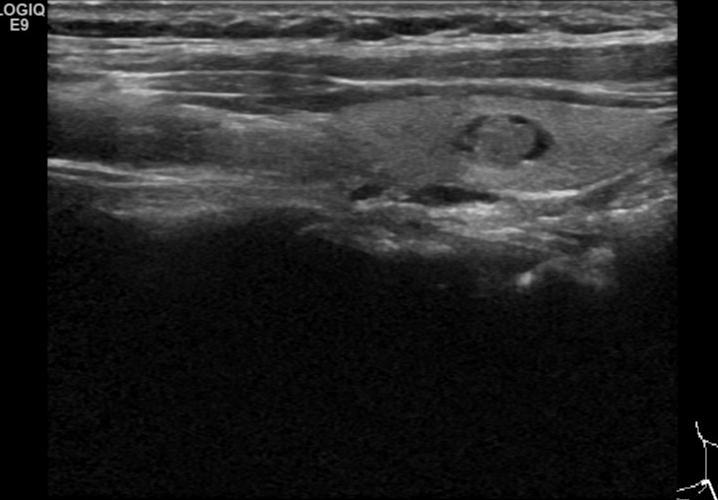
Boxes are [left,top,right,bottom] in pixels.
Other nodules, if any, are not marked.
Still image from a thyroid ultrasound examination.
The nodule is at [442,106,566,175]. Benign on biopsy.